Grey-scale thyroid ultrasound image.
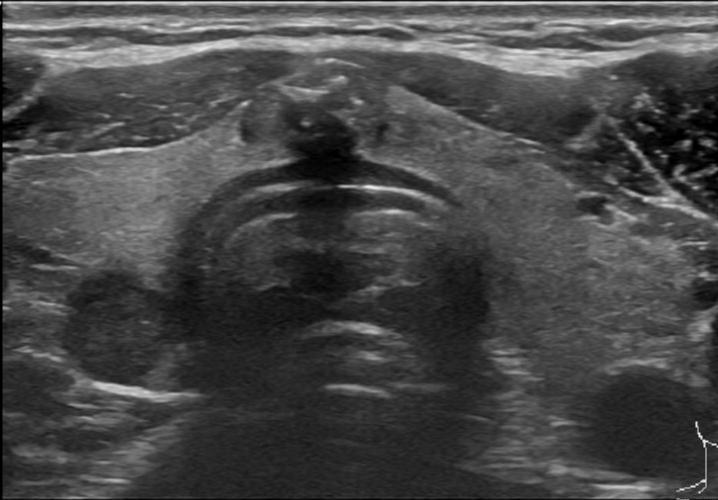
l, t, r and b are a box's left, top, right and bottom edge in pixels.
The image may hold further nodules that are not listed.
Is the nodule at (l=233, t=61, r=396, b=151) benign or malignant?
It was malignant on biopsy.